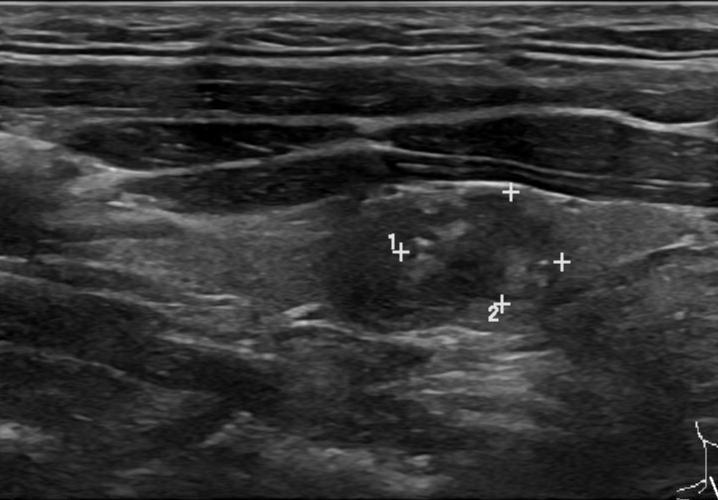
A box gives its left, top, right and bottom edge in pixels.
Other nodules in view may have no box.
Grey-scale thyroid ultrasound image.
The nodule is at [410, 187, 579, 297]. It spans about a quarter of the image width. The biopsy-confirmed diagnosis is malignant.